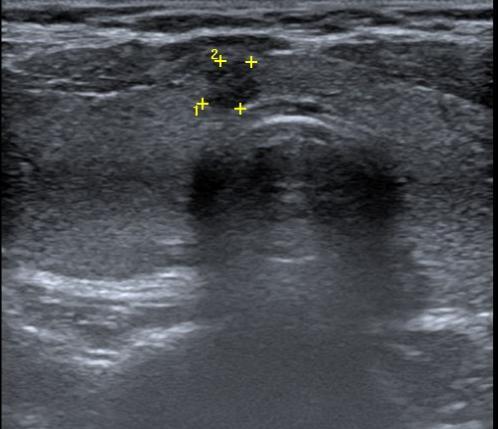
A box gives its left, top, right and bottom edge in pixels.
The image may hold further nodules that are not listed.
Grey-scale thyroid ultrasound image.
Thyroid nodule at [202, 62, 260, 111]. Biopsy result: malignant.